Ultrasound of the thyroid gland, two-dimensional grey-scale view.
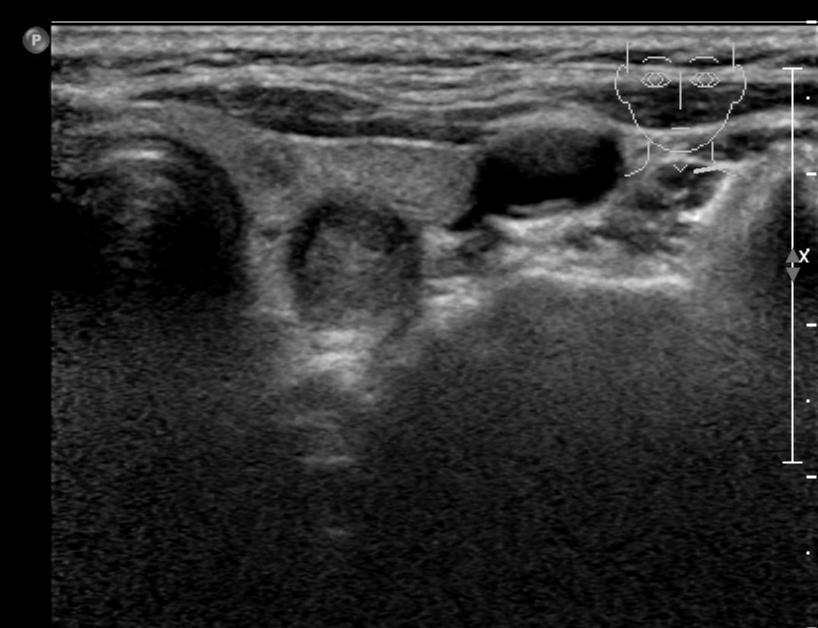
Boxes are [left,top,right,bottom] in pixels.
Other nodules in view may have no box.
Biopsy-proven malignant nodule at [279,188,435,336].